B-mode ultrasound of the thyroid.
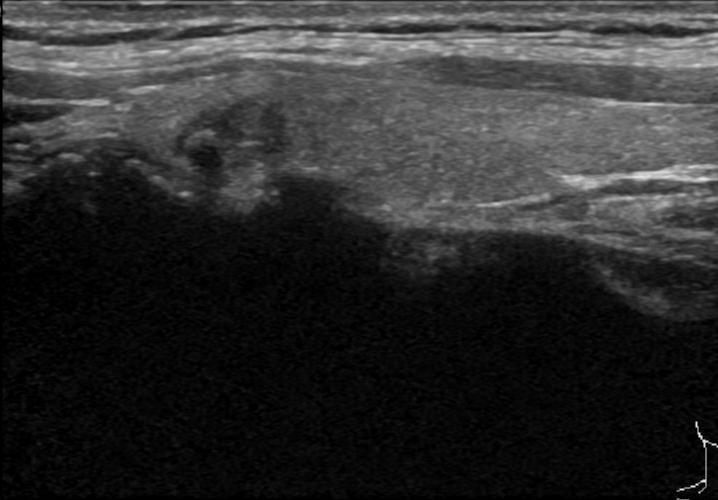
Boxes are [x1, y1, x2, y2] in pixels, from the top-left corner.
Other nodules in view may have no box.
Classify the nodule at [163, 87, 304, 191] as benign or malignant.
Biopsy showed a malignant nodule.